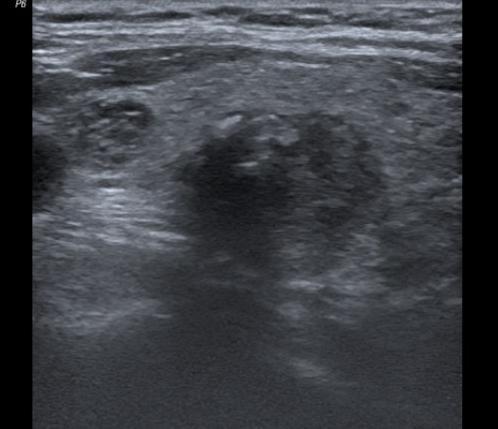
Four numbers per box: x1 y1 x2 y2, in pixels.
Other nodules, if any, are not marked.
B-mode ultrasound of the thyroid.
A thyroid nodule is seen at (167 95 393 292). Its width is about half of the image's. Biopsy confirmed a malignant nodule.